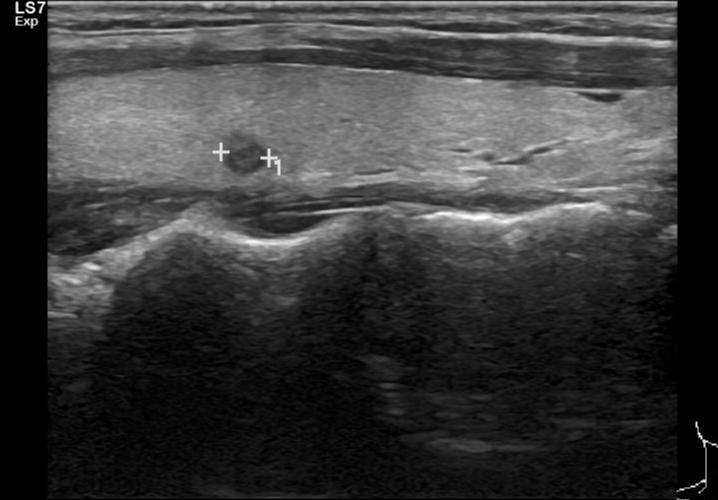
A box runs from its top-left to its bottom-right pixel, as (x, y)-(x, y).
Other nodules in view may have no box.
B-mode thyroid ultrasound.
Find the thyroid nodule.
The nodule is at (226, 130)-(268, 186).
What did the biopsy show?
It was malignant on biopsy.